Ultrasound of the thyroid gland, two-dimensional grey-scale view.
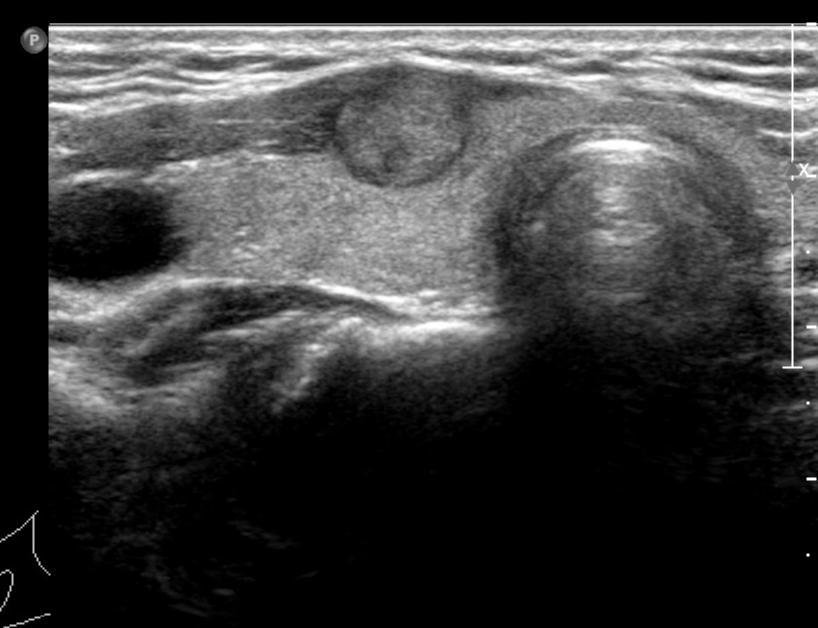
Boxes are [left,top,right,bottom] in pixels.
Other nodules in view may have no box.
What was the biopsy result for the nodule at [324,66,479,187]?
Benign on biopsy.